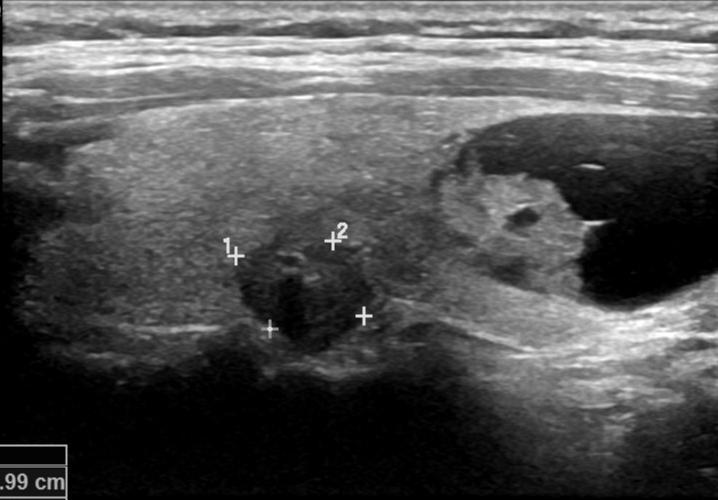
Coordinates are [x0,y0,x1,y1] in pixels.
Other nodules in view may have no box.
Still image from a thyroid ultrasound examination.
A nodule lies at [239,231,370,343]. It was malignant on biopsy.